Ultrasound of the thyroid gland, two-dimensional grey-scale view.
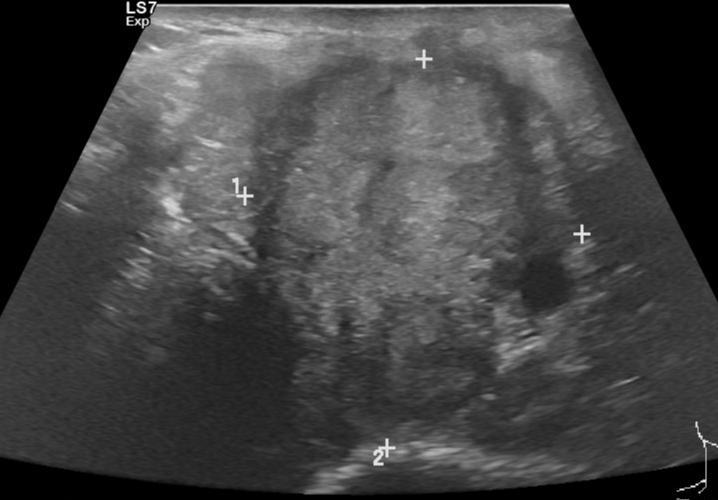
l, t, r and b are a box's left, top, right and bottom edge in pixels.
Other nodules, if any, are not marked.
There is a thyroid nodule at (l=239, t=51, r=572, b=449). Its width is about half of the image's. Biopsy confirmed a malignant nodule.